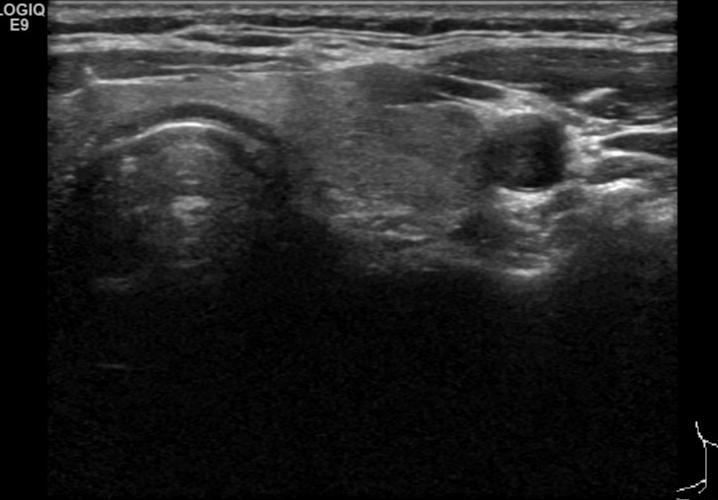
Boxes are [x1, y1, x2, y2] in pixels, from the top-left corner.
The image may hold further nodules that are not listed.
Neck ultrasound showing the thyroid, grey scale.
{"nodules": [{"box": [439, 97, 484, 133]}], "biopsy": "benign"}